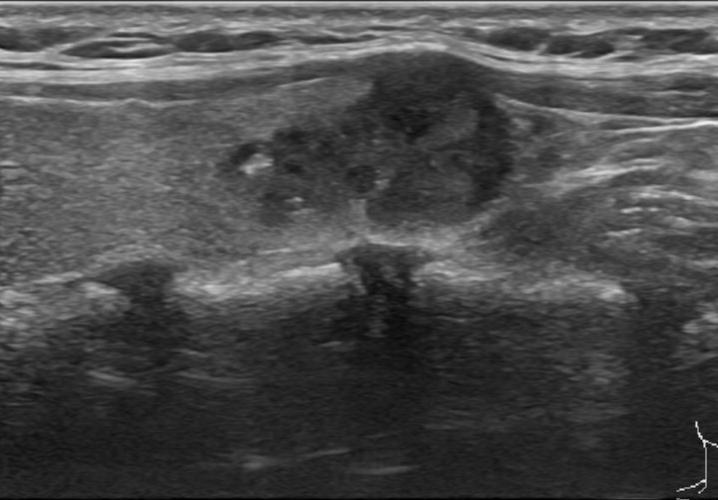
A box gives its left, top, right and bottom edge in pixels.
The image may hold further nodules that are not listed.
B-mode thyroid ultrasound.
Malignant nodule (biopsy-confirmed): [211, 49, 530, 239]. Its width is about two fifths of the image's.